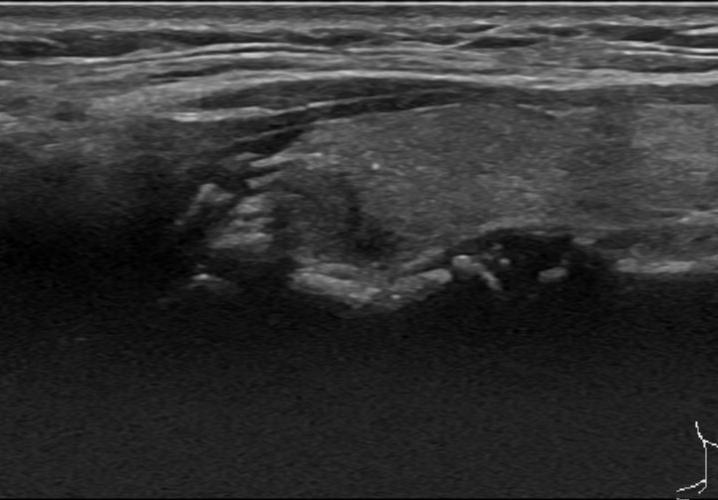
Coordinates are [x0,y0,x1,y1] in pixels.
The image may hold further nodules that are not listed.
Thyroid sonogram, B-mode.
Ultrasound: The nodule is at [255,157,409,285].
Biopsy: Malignant nodule.